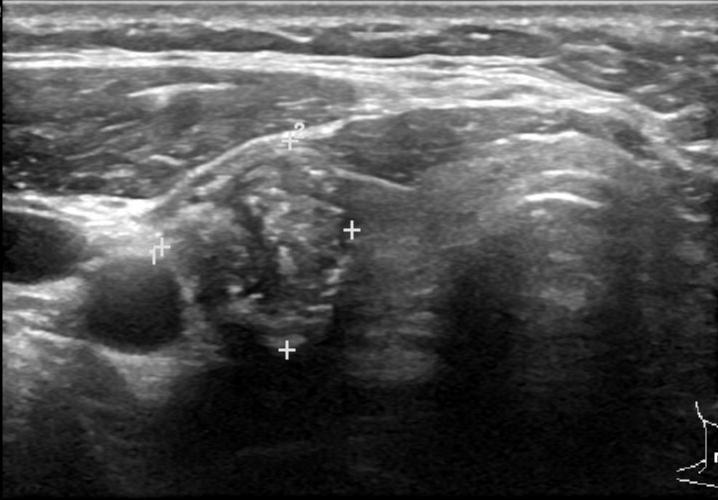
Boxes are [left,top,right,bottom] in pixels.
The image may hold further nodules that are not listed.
Ultrasound of the thyroid gland, two-dimensional grey-scale view.
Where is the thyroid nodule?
[169,148,350,335]
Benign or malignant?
Malignant.